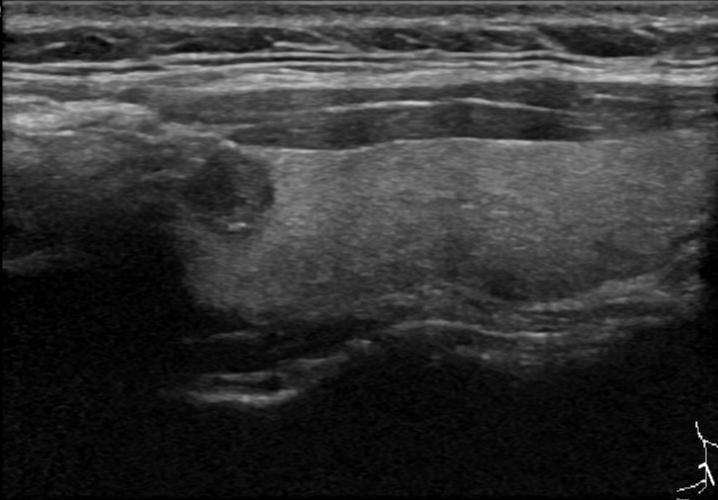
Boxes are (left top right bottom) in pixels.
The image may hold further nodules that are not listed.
Still image from a thyroid ultrasound examination.
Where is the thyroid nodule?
(173 138 275 248)
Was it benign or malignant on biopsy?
Malignant.